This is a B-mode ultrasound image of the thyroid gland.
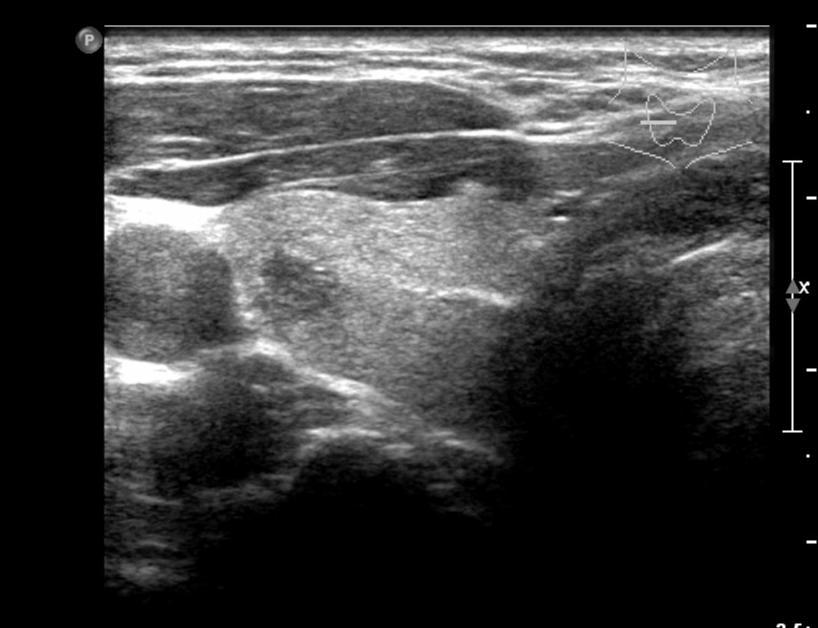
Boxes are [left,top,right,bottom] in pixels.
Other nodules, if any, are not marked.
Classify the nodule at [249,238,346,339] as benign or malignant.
Malignant.